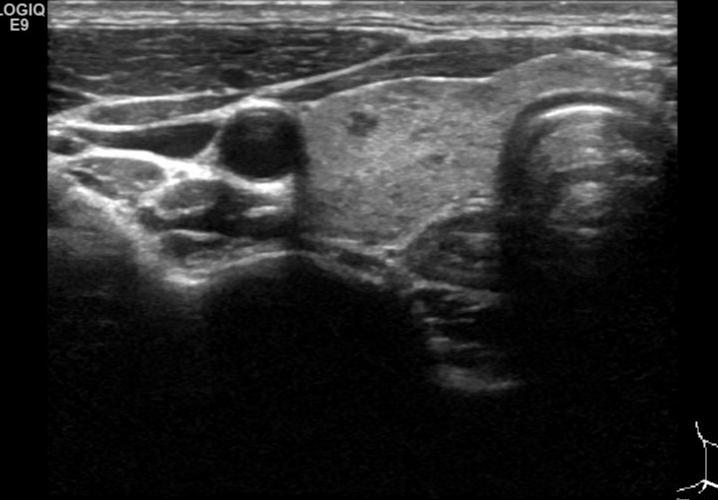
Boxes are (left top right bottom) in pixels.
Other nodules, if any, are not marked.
B-mode thyroid ultrasound.
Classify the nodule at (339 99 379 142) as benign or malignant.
Biopsy showed a benign nodule.